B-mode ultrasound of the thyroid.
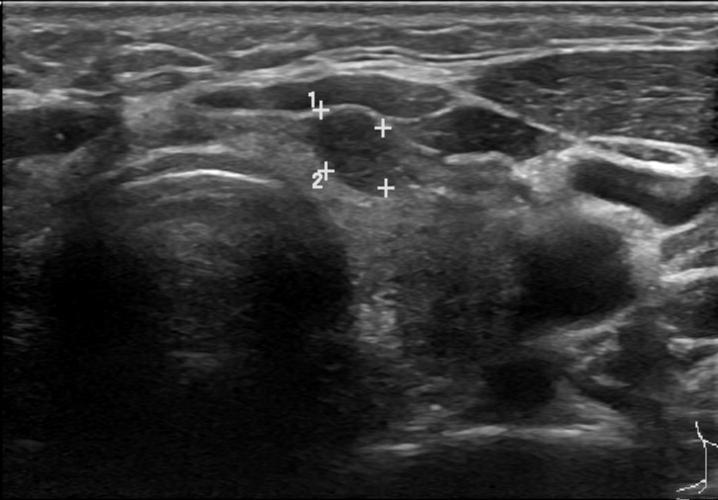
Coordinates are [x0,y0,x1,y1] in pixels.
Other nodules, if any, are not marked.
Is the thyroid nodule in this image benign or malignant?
It was benign on biopsy.
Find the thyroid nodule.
The nodule is at [304,106,394,204].